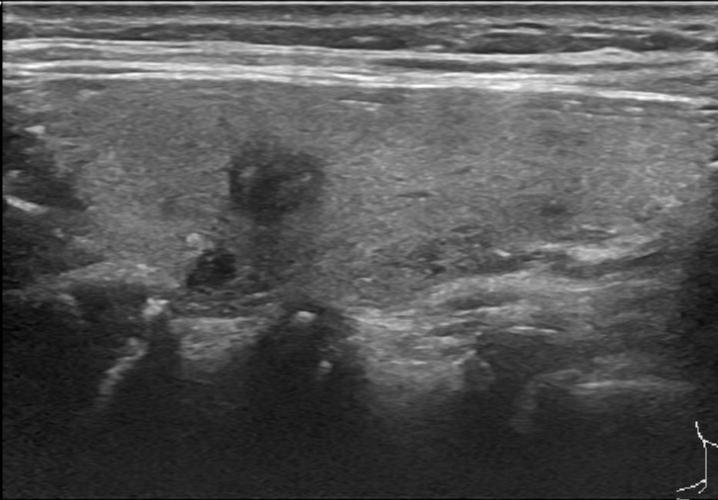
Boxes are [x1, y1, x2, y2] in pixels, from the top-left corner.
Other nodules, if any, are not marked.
Grey-scale thyroid ultrasound image.
Finding: A thyroid nodule occupies [220, 130, 331, 229].
Outcome: Malignant nodule.